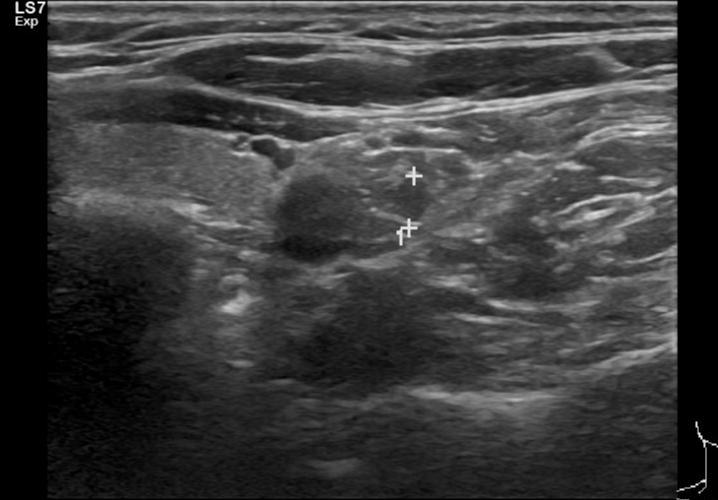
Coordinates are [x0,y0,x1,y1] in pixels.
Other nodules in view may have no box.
B-mode ultrasound of the thyroid.
nodule box: [390,173,433,218]
biopsy: benign